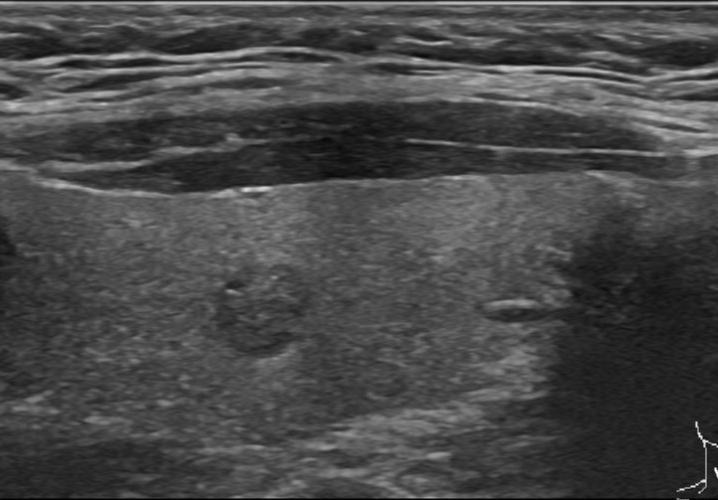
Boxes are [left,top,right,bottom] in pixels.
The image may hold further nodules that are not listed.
Still image from a thyroid ultrasound examination.
nodule box: [205,250,330,364]
biopsy: benign